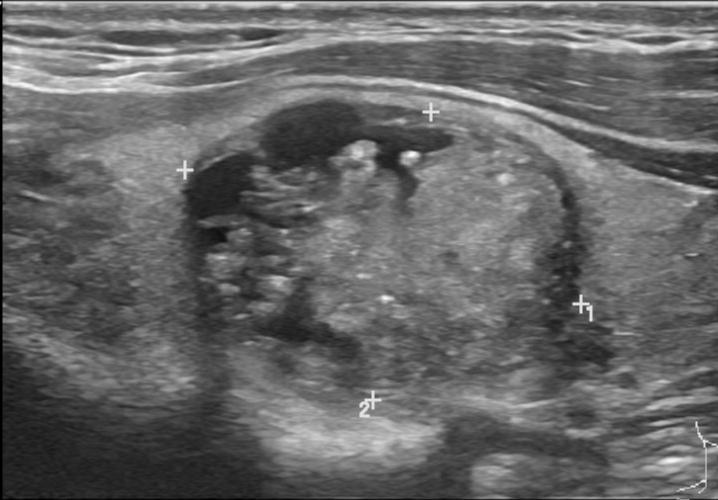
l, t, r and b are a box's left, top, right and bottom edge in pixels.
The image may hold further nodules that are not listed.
Ultrasound of the thyroid gland, two-dimensional grey-scale view.
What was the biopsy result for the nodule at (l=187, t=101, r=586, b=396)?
Malignant on biopsy.